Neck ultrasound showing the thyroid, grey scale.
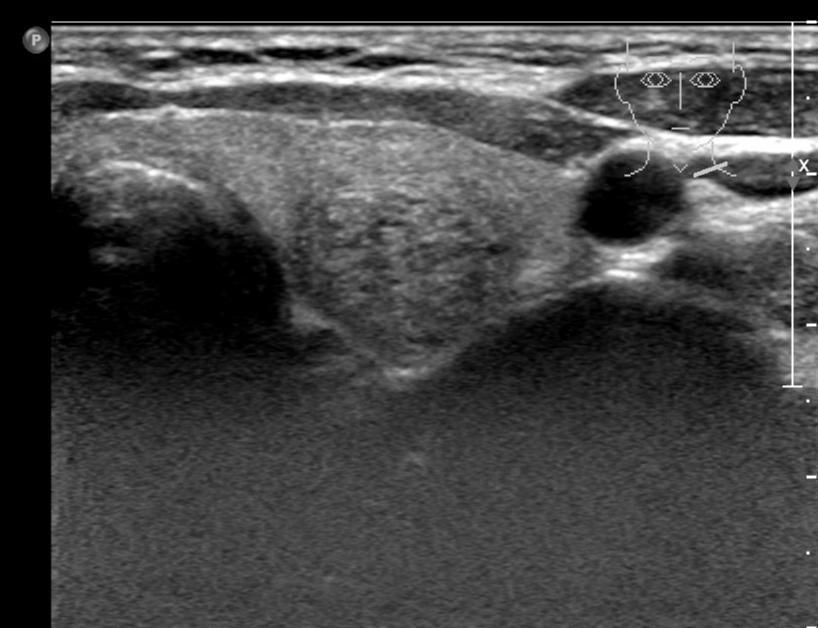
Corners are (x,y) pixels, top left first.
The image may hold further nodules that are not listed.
Nodule: (279,153) to (517,367)
Biopsy result: benign